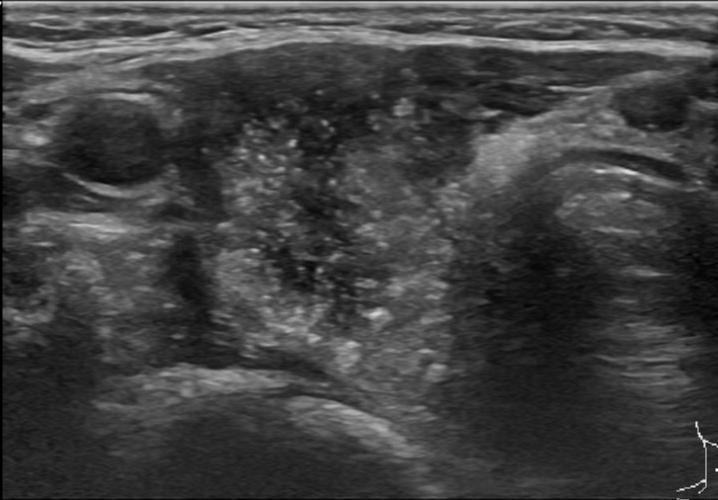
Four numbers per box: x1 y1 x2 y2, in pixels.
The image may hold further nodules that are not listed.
Neck ultrasound showing the thyroid, grey scale.
Ultrasound: A thyroid nodule is seen at (189 46 472 371). Its width is about two fifths of the image's.
Biopsy: Malignant nodule.